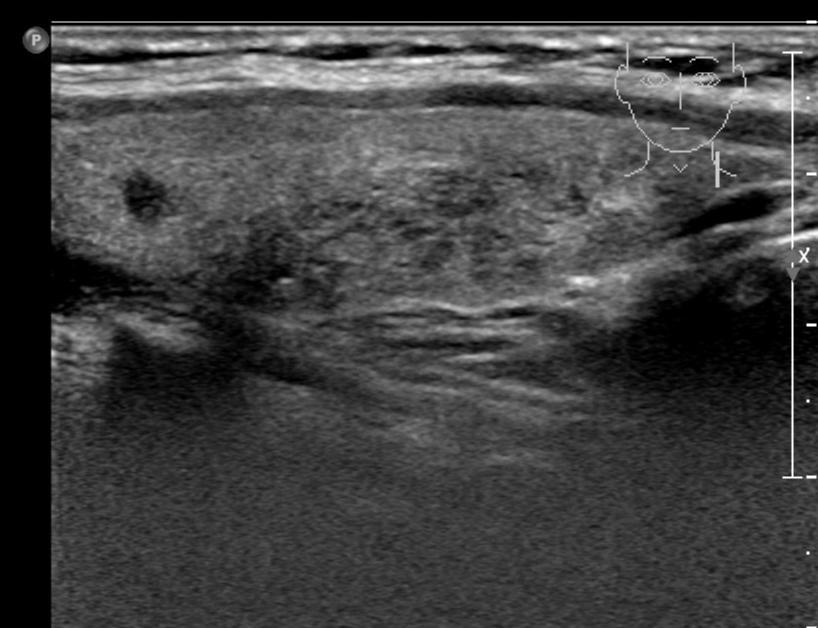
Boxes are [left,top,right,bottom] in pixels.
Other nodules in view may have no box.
Grey-scale thyroid ultrasound image.
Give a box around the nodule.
[110,157,178,235]
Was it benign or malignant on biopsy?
Benign.